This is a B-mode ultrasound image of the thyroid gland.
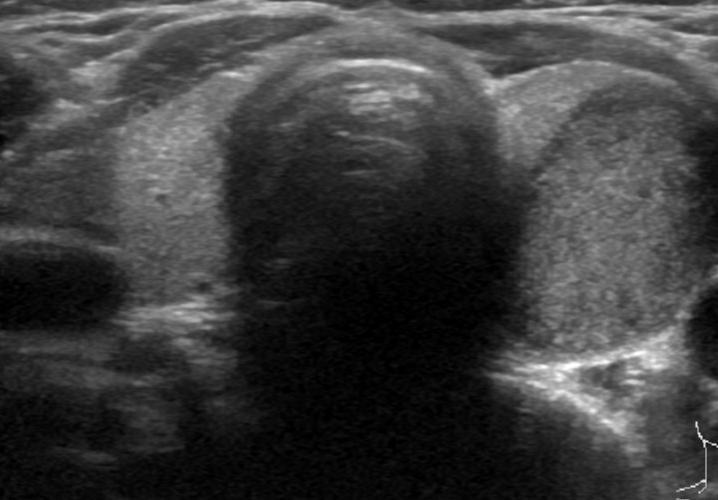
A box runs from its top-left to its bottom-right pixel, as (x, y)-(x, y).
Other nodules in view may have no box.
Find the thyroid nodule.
(522, 58)-(718, 363)
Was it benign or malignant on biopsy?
It was malignant on biopsy.